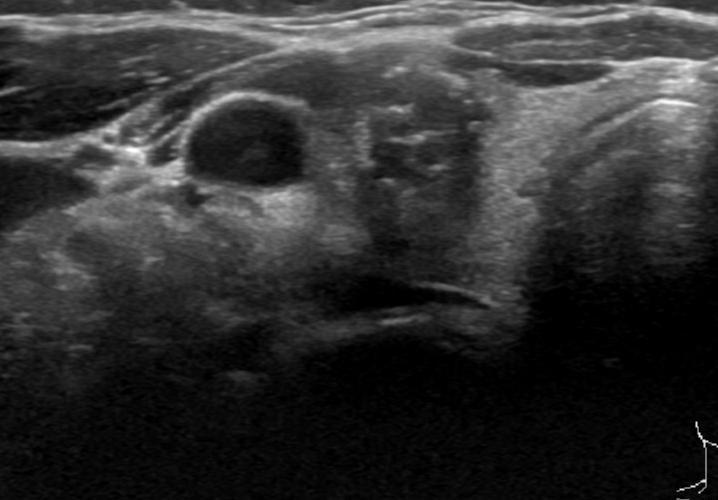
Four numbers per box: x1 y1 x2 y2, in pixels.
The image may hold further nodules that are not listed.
B-mode thyroid ultrasound.
Finding: There is a thyroid nodule at (353 53 502 195).
Outcome: Malignant nodule.